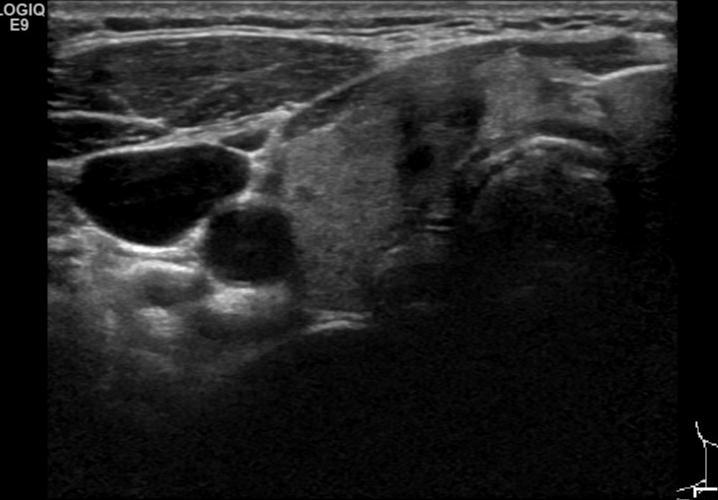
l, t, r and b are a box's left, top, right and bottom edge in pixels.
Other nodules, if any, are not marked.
This is a B-mode ultrasound image of the thyroid gland.
Thyroid nodule at (l=384, t=63, r=496, b=207). Biopsy showed it to be malignant.